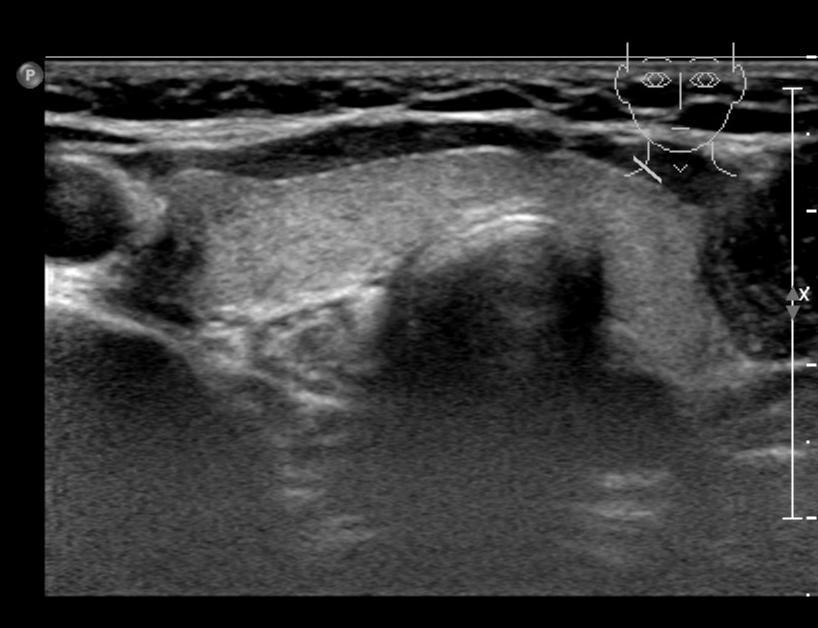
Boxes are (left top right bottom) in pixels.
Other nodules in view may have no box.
Still image from a thyroid ultrasound examination.
The nodule is at (154 178 212 279). Malignant on biopsy.